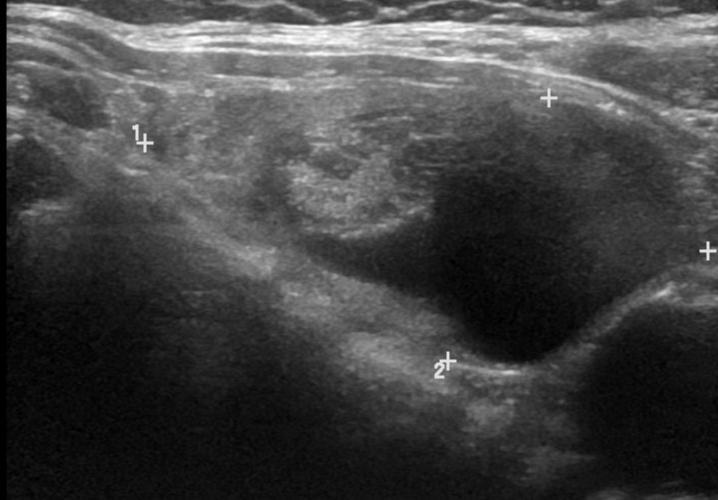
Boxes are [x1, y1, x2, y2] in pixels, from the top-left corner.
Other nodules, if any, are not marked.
Grey-scale thyroid ultrasound image.
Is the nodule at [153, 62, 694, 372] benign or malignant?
Benign on biopsy.